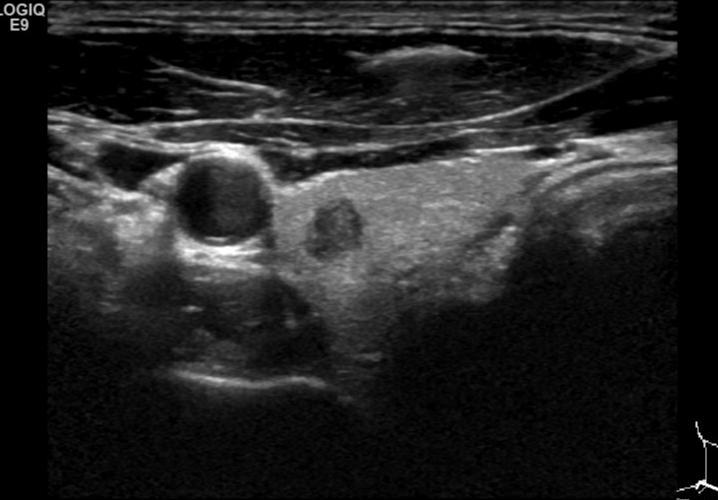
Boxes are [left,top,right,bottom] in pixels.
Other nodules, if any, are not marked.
Neck ultrasound showing the thyroid, grey scale.
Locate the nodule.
At [294,187,367,268].
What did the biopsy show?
Benign on biopsy.